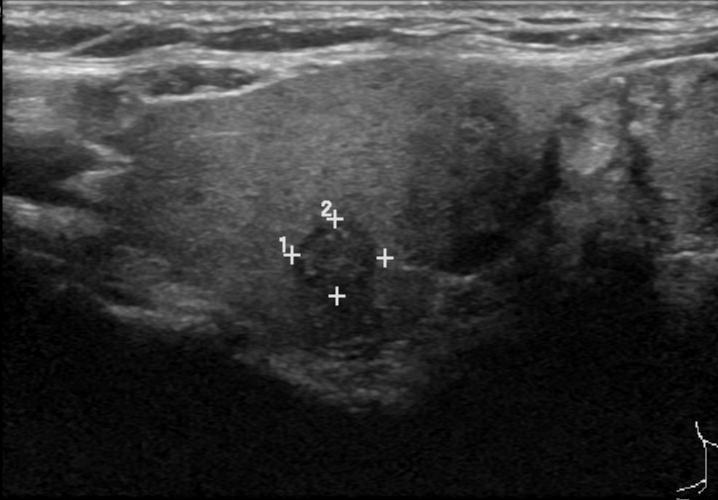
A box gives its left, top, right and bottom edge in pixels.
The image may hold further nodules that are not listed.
B-mode thyroid ultrasound.
Location: [292, 220, 380, 291]
Pathology: malignant